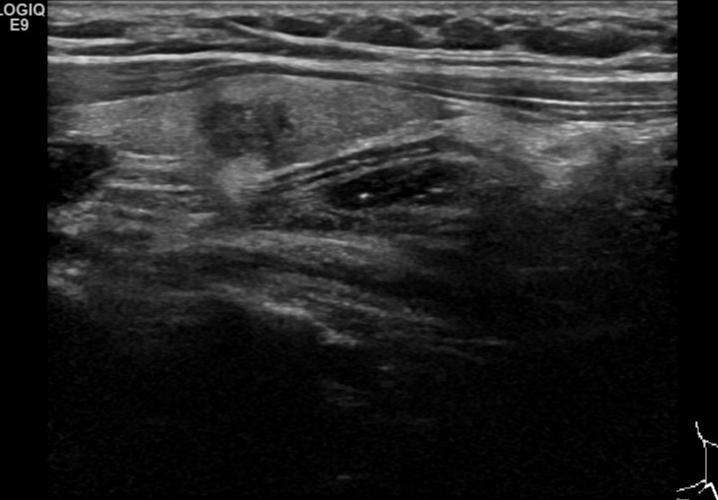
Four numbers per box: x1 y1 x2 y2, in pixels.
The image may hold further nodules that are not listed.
This is a B-mode ultrasound image of the thyroid gland.
Thyroid nodule at (185 86 296 164). It spans about a sixth of the image width. Biopsy result: malignant.